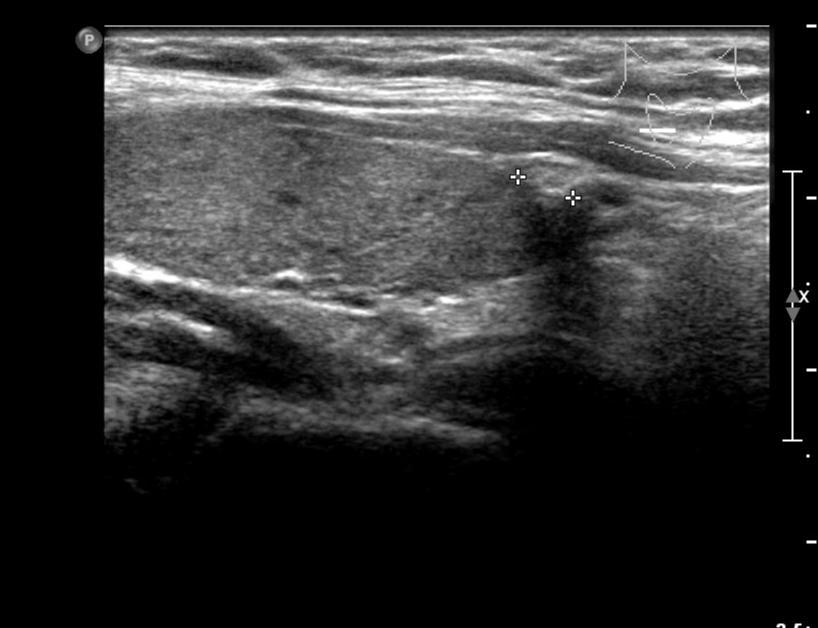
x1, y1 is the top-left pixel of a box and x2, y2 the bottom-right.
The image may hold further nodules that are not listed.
Grey-scale thyroid ultrasound image.
Malignant nodule (biopsy-confirmed): (x1=522 y1=147 x2=580 y2=214).